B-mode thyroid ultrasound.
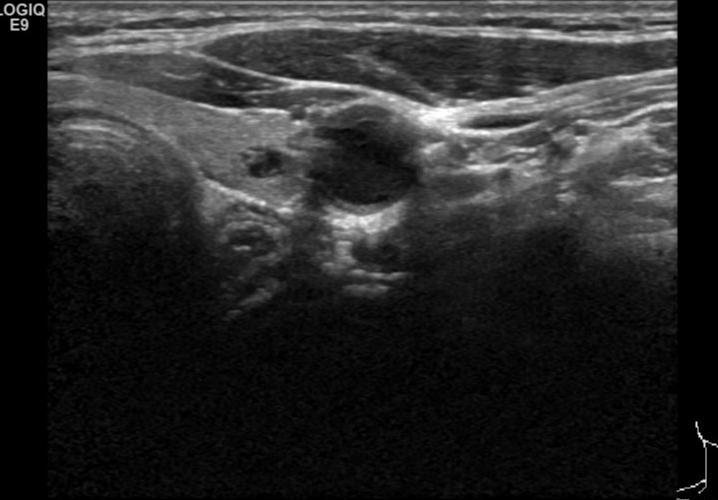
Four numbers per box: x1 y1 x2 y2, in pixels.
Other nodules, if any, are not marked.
Ultrasound: Thyroid nodule at (242 135 292 180).
Biopsy: Benign.